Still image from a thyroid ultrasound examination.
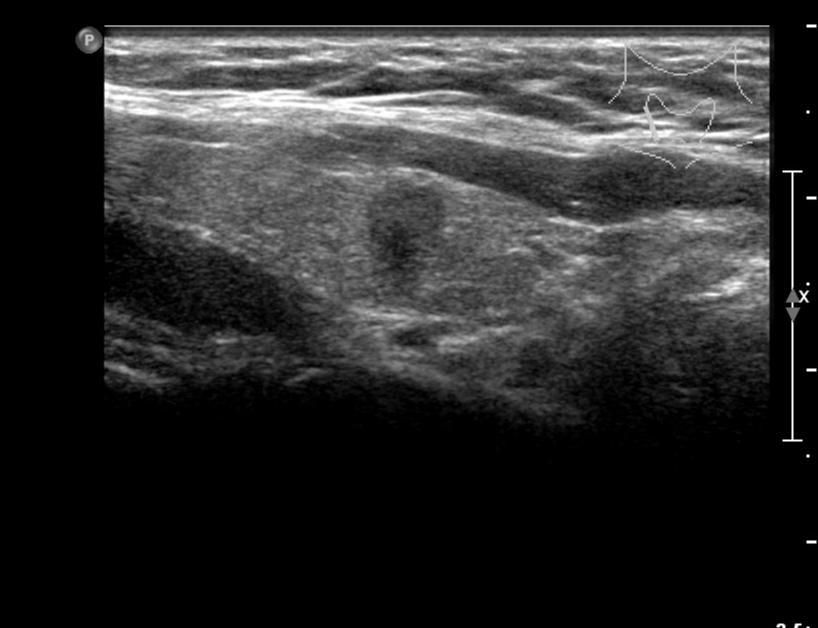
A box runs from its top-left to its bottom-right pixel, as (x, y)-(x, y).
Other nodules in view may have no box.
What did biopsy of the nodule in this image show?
It was malignant on biopsy.
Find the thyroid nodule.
The nodule is at (355, 171)-(453, 282).